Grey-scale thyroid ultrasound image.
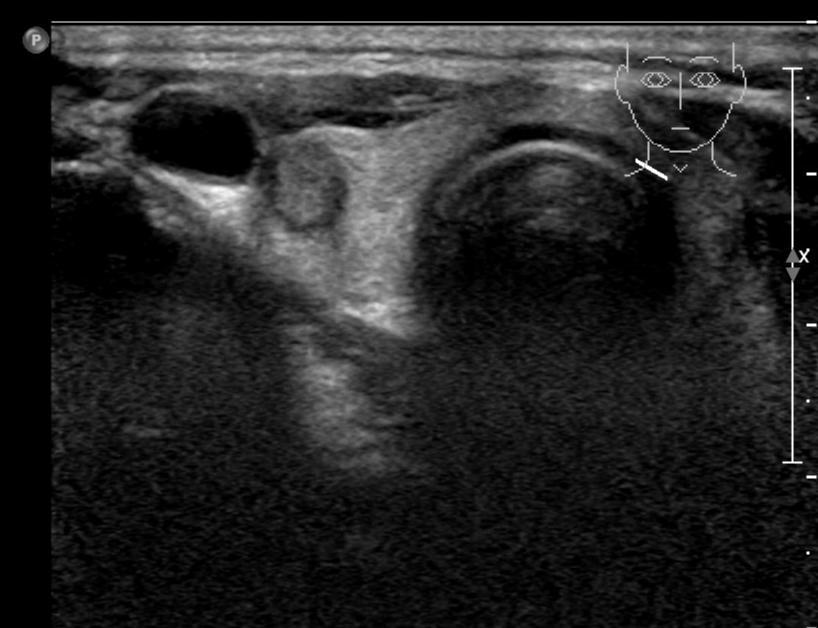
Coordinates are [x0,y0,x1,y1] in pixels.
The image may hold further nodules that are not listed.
A nodule lies at [250,127,354,245]. Biopsy result: malignant.